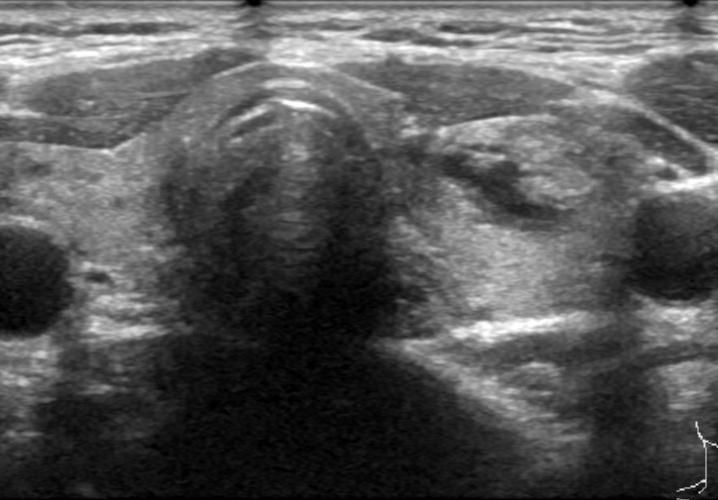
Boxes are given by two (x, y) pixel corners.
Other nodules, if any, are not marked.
This is a B-mode ultrasound image of the thyroid gland.
Pathology: malignant
Location: (382, 111)-(591, 230)